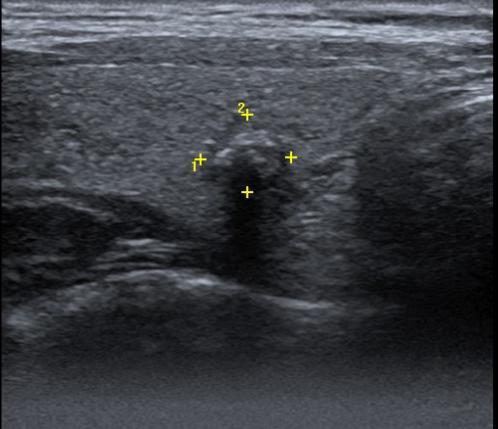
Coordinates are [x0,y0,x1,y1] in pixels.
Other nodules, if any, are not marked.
Ultrasound of the thyroid gland, two-dimensional grey-scale view.
A thyroid nodule occupies [208,121,281,181]. Biopsy result: malignant.